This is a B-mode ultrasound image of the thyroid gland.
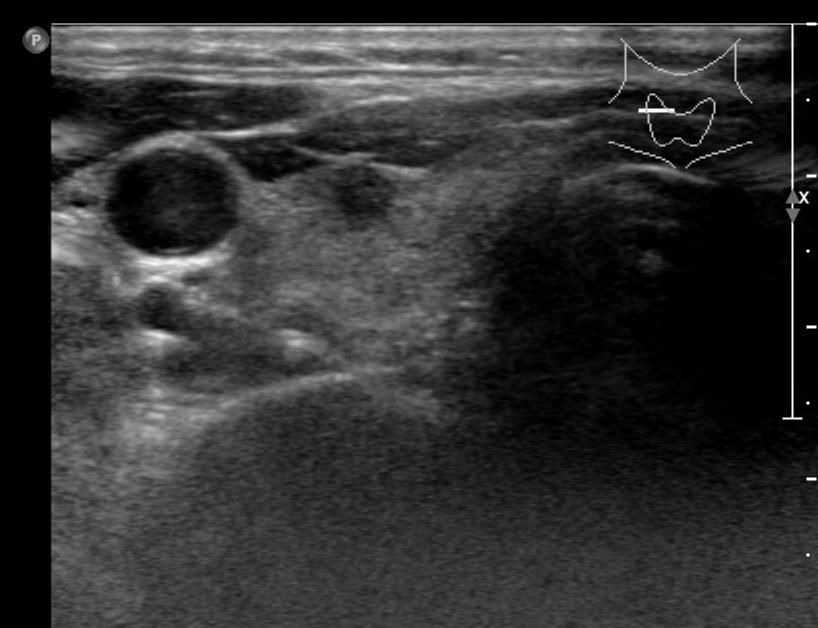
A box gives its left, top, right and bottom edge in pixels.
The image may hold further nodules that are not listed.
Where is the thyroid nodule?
[316, 153, 405, 234]
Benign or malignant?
It was malignant on biopsy.